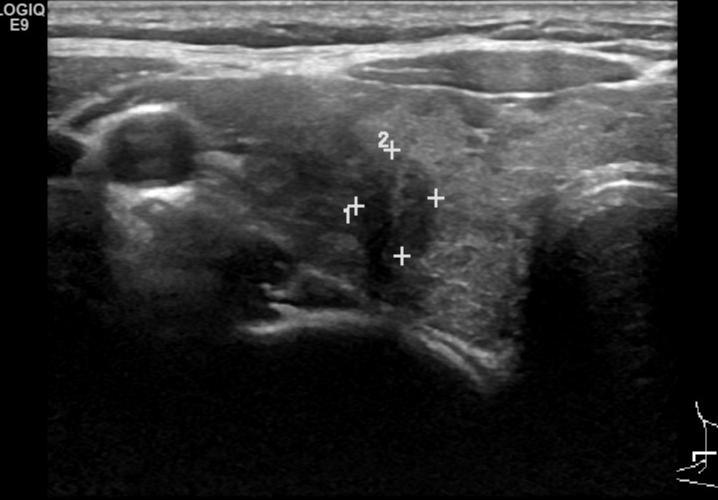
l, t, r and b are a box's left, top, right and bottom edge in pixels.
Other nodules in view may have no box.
B-mode thyroid ultrasound.
Location: (l=354, t=146, r=445, b=274)
Pathology: malignant